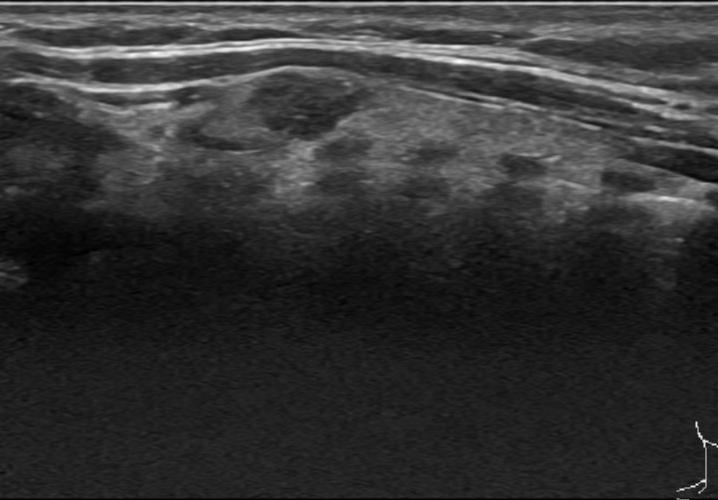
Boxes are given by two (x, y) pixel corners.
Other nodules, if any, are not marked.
Neck ultrasound showing the thyroid, grey scale.
Finding: A thyroid nodule is seen at (241, 59)-(372, 150).
Outcome: Malignant nodule.